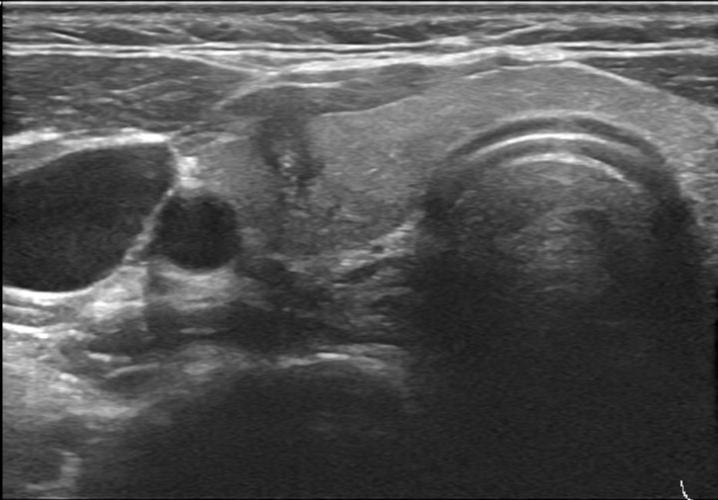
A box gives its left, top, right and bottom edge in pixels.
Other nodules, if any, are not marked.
This is a B-mode ultrasound image of the thyroid gland.
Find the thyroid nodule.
At [249, 103, 329, 202].
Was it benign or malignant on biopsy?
Malignant on biopsy.